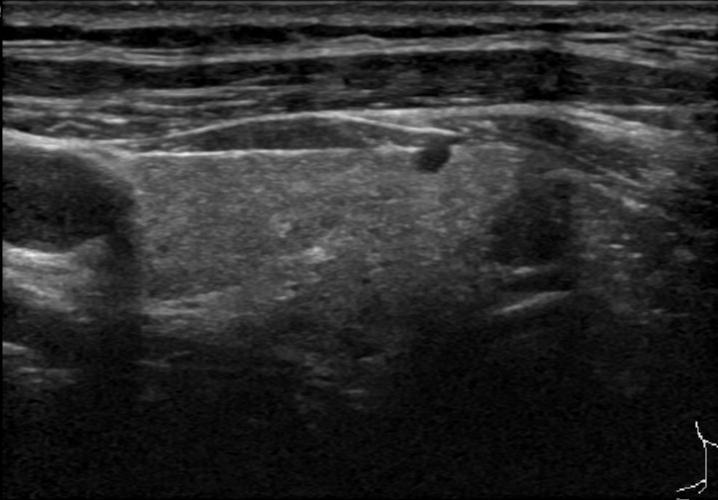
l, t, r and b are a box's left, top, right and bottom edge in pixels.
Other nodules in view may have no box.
Thyroid sonogram, B-mode.
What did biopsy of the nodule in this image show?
Benign on biopsy.
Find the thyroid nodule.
The nodule is at (l=408, t=137, r=454, b=174).